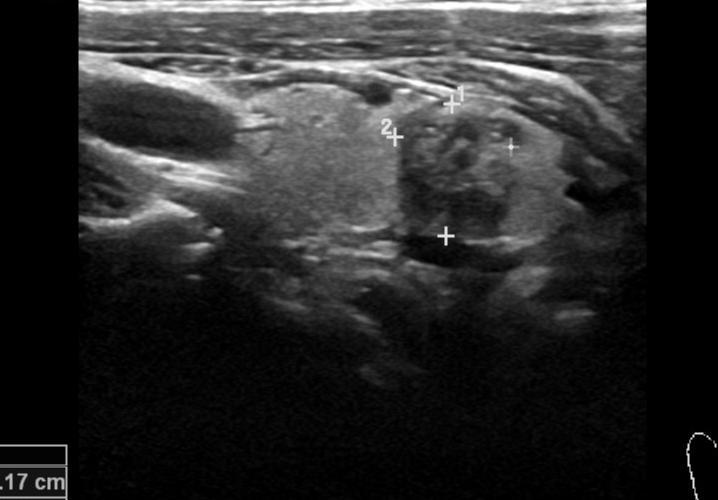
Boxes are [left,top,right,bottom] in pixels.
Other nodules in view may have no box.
Thyroid sonogram, B-mode.
Biopsy result: malignant
Nodule: [393,101,513,242]